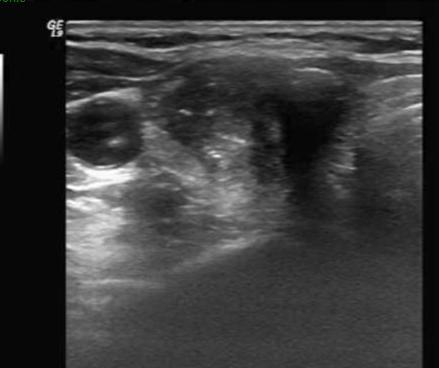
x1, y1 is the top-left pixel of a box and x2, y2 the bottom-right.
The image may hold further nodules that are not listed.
This is a B-mode ultrasound image of the thyroid gland.
Pathology: malignant
Location: (x1=146 y1=51 x2=365 y2=196)